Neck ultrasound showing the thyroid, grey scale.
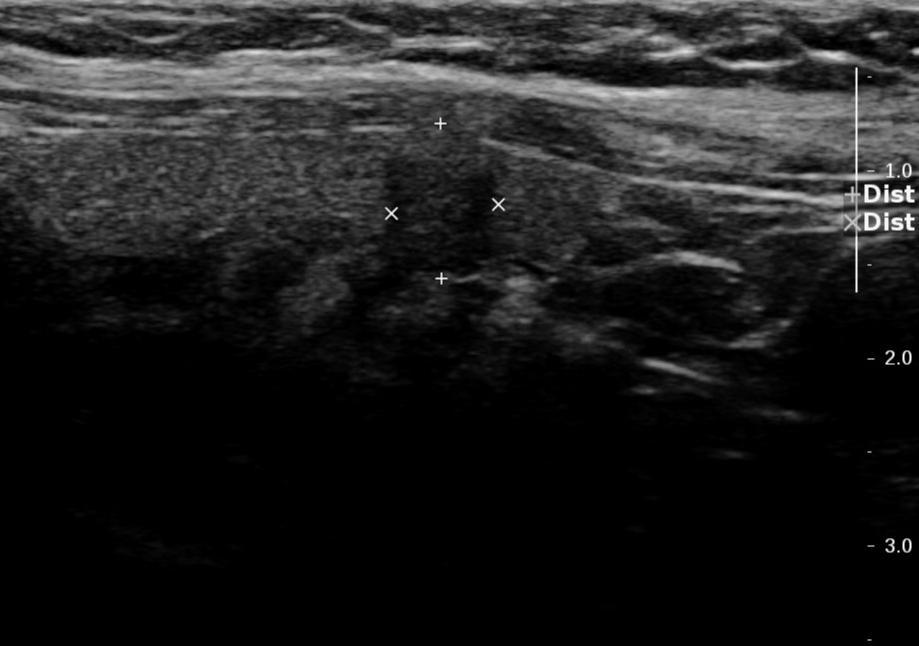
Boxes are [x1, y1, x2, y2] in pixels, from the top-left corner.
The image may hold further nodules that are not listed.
Malignant nodule (biopsy-confirmed): [388, 107, 494, 243].